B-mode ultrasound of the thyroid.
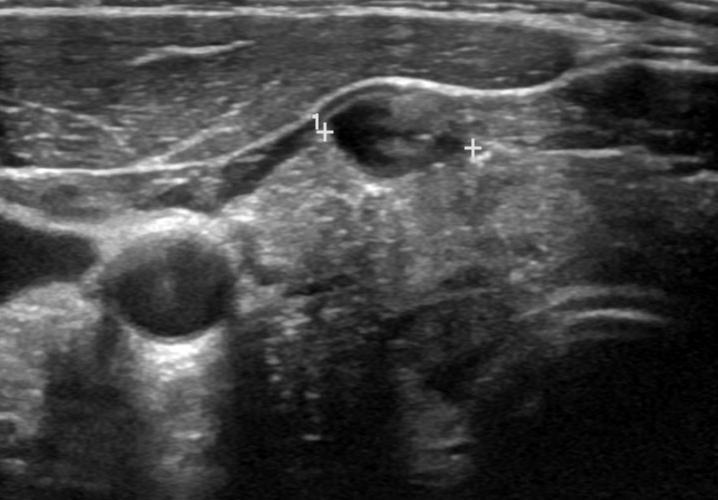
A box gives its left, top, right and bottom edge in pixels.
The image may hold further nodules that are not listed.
Ultrasound: There is a thyroid nodule at [327, 78, 472, 183]. Its width is about a fifth of the image's.
Biopsy: Benign.